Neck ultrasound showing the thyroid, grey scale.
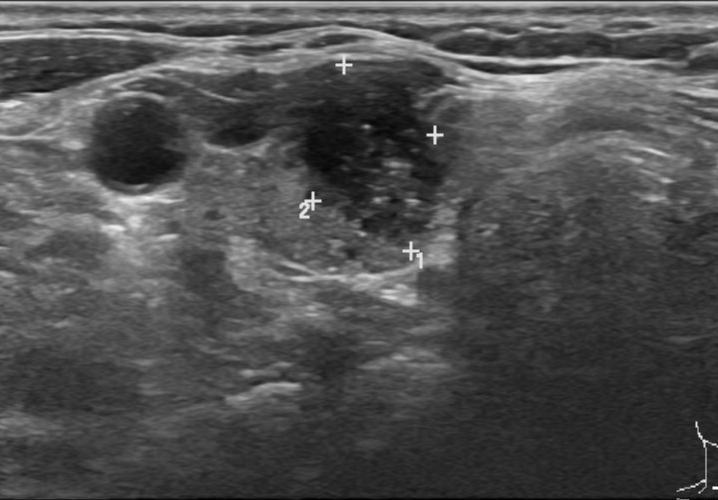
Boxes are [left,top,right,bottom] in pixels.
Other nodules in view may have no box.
{"nodules": [{"box": [303,74,442,248]}], "biopsy": "malignant"}